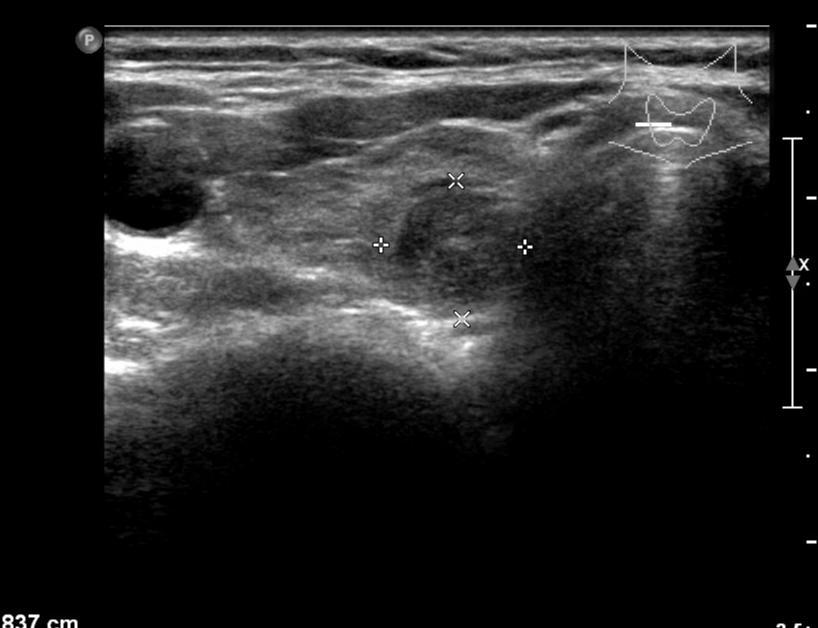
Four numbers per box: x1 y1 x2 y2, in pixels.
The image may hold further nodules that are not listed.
Grey-scale thyroid ultrasound image.
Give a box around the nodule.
At (385 184 517 309).
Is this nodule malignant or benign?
It was malignant on biopsy.